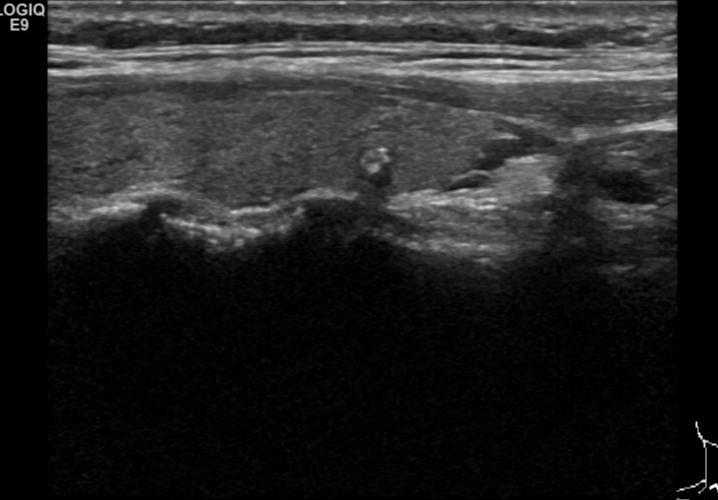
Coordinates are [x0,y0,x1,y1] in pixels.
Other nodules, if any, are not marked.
Thyroid sonogram, B-mode.
A benign thyroid nodule, confirmed by biopsy, at [350,139,395,182].